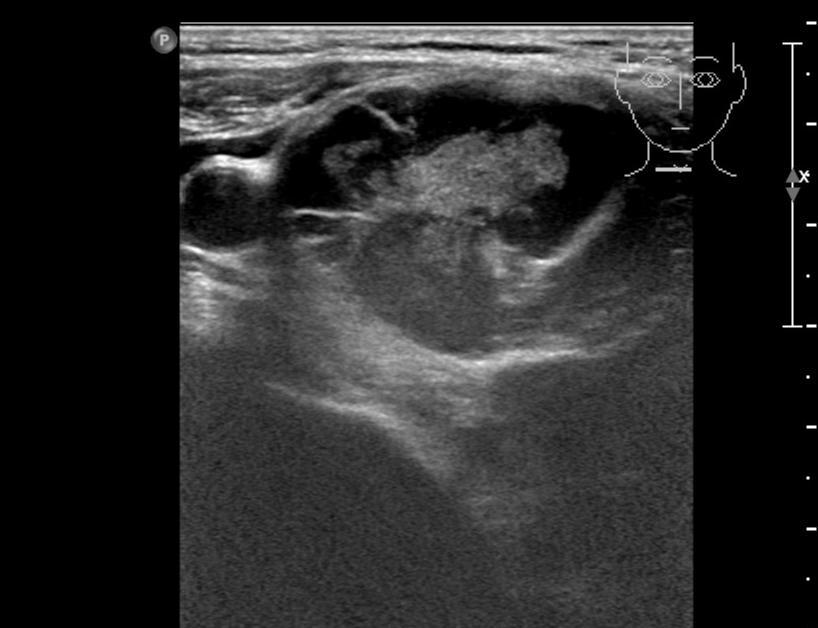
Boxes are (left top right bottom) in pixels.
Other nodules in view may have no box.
Neck ultrasound showing the thyroid, grey scale.
Biopsy-proven benign nodule at (285 65 614 319). Its width is about two fifths of the image's.